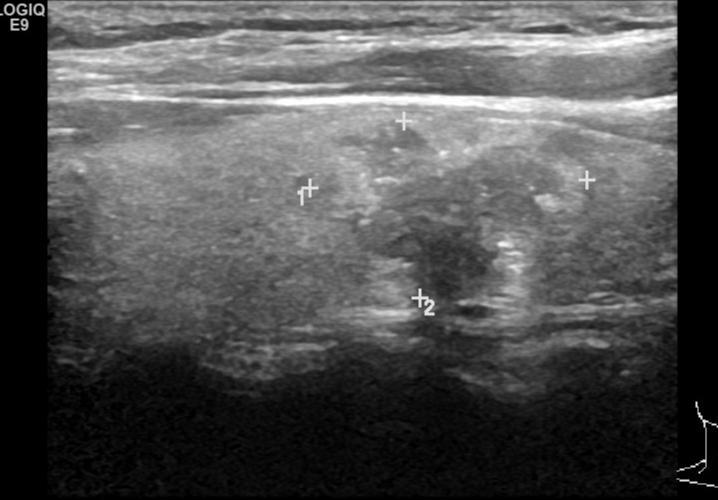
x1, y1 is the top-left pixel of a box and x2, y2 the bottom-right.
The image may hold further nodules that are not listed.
B-mode ultrasound of the thyroid.
Findings: A thyroid nodule occupies (x1=315 y1=122 x2=583 y2=307).
Pathology: Malignant.